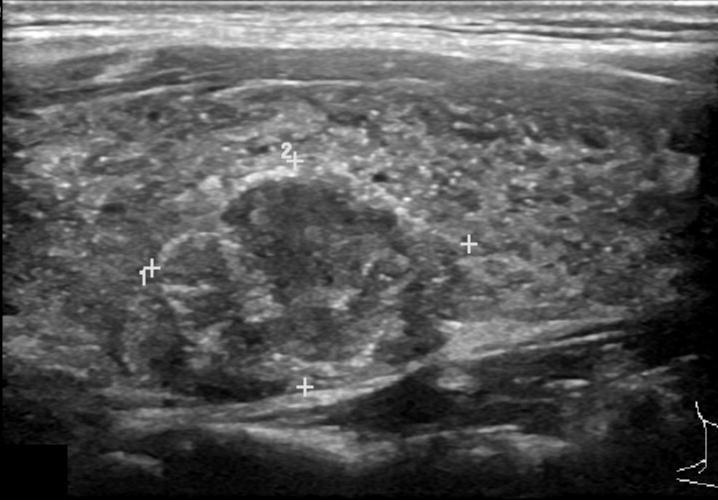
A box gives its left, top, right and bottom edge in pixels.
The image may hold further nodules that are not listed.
Neck ultrasound showing the thyroid, grey scale.
Thyroid nodule at [149, 163, 469, 369]. The biopsy-confirmed diagnosis is malignant.